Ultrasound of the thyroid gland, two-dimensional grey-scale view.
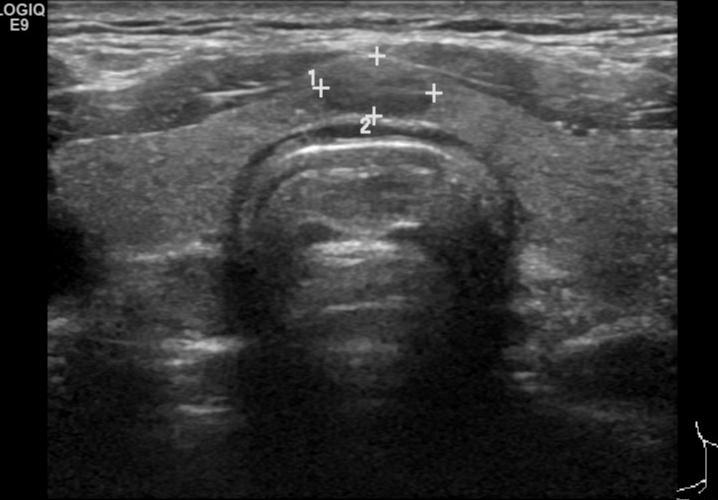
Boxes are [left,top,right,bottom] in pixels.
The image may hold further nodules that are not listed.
Biopsy-proven benign nodule at [322,55,428,122].